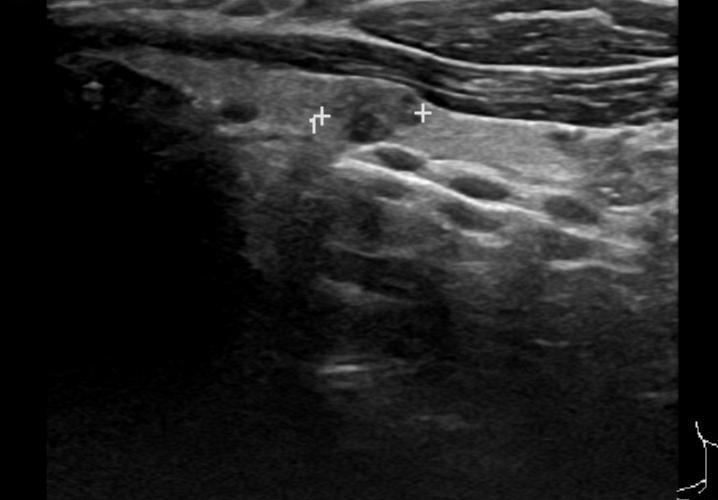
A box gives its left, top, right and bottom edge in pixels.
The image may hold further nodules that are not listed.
Ultrasound of the thyroid gland, two-dimensional grey-scale view.
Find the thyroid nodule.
[319, 78, 418, 143]
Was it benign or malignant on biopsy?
Malignant.